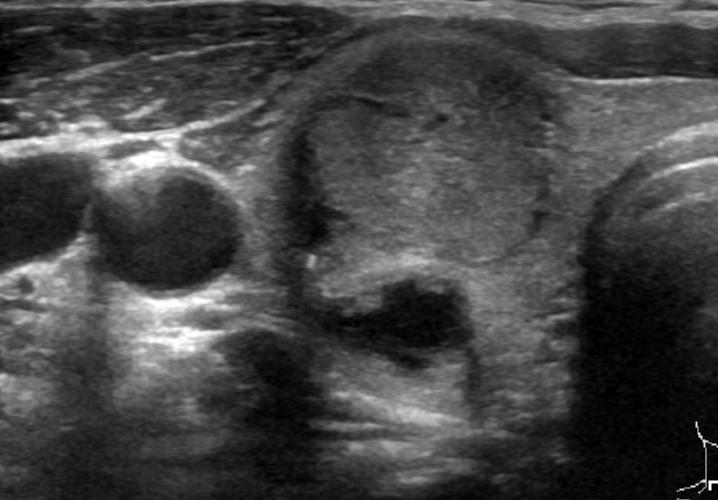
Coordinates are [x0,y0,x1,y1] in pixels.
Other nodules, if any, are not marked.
B-mode ultrasound of the thyroid.
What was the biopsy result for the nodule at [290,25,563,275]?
Malignant on biopsy.